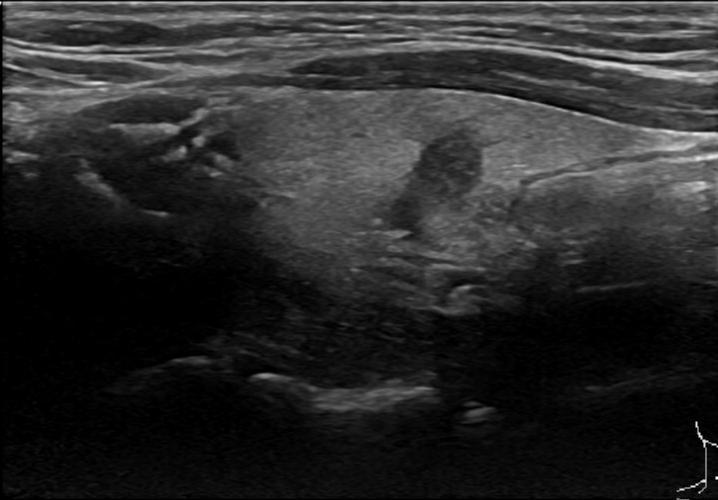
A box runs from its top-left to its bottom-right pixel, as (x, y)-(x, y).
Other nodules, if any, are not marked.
Grey-scale thyroid ultrasound image.
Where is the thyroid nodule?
(403, 120)-(491, 205)
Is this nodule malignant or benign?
Malignant.